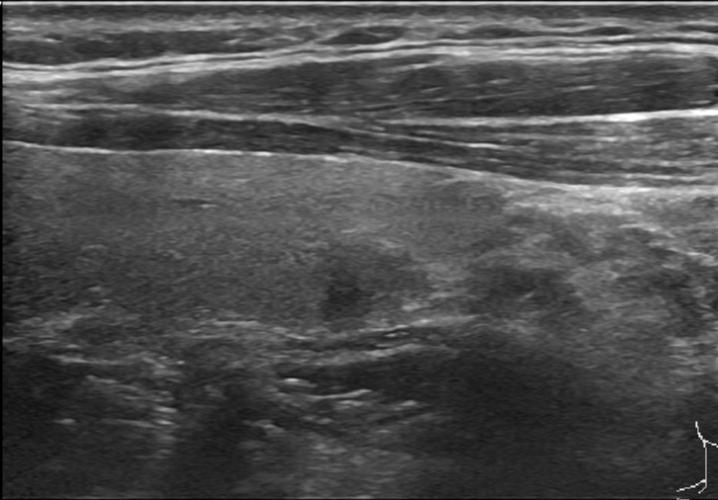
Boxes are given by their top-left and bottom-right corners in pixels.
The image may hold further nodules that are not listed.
B-mode ultrasound of the thyroid.
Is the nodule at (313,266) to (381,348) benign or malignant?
Biopsy showed a malignant nodule.